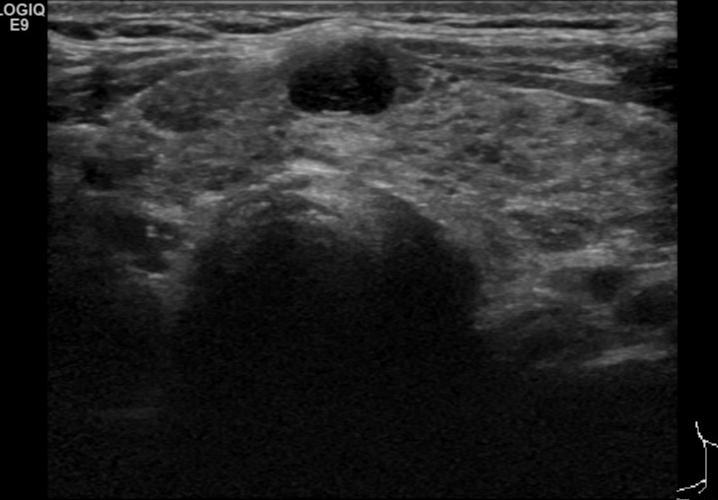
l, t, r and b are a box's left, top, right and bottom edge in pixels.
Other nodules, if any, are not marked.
Thyroid sonogram, B-mode.
The nodule is at (l=277, t=23, r=409, b=127). It spans about a fifth of the image width. Biopsy confirmed a benign nodule.